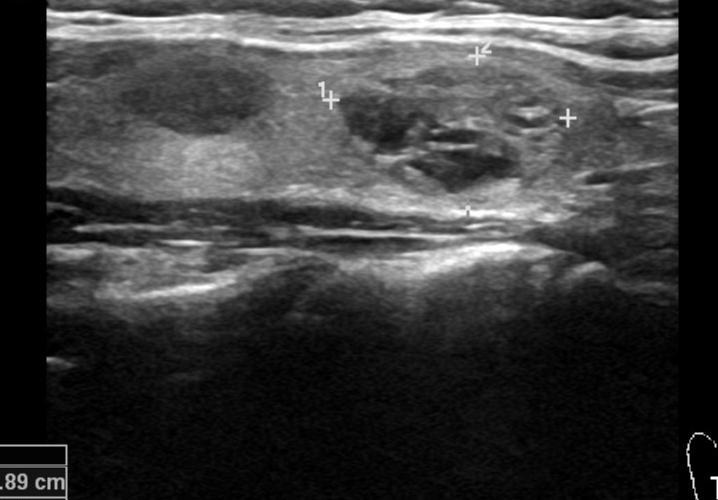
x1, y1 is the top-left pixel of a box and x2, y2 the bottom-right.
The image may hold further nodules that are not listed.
Ultrasound of the thyroid gland, two-dimensional grey-scale view.
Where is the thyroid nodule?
The nodule is at (x1=339 y1=59 x2=566 y2=196).
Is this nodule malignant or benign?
It was benign on biopsy.